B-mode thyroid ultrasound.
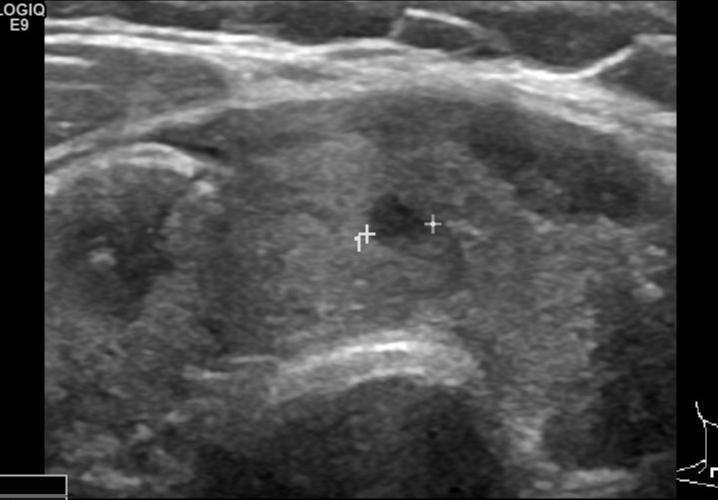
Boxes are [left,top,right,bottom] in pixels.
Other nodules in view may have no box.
Findings: A nodule lies at [367,182,432,253].
Pathology: Malignant.